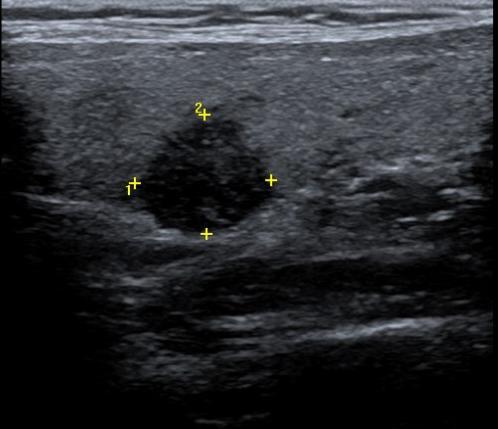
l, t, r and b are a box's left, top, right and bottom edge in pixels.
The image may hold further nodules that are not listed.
Neck ultrasound showing the thyroid, grey scale.
There is a thyroid nodule at (l=135, t=119, r=277, b=236). Its width is about a quarter of the image's. Malignant on biopsy.